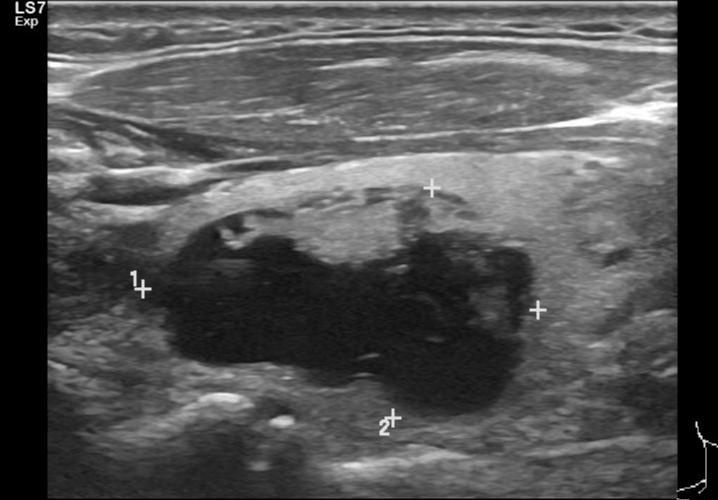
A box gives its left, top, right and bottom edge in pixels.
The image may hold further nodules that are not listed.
B-mode thyroid ultrasound.
{"nodules": [{"box": [164, 186, 542, 420]}], "biopsy": "malignant"}